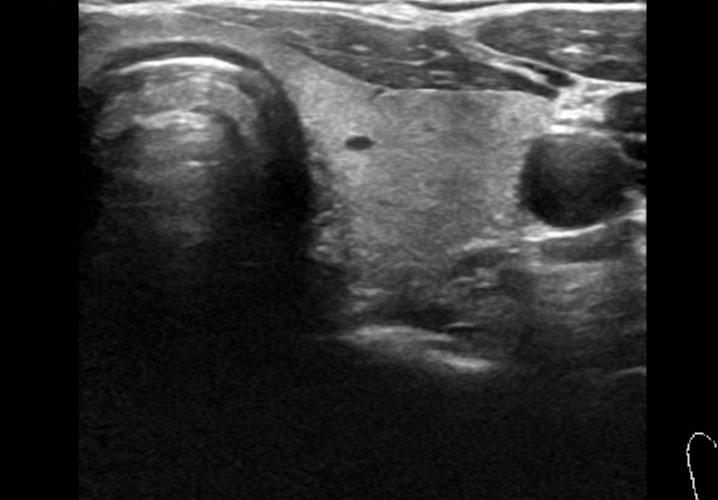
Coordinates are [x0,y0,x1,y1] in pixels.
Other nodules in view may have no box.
Grey-scale thyroid ultrasound image.
{"nodules": [{"box": [341,133,381,159]}], "biopsy": "benign"}